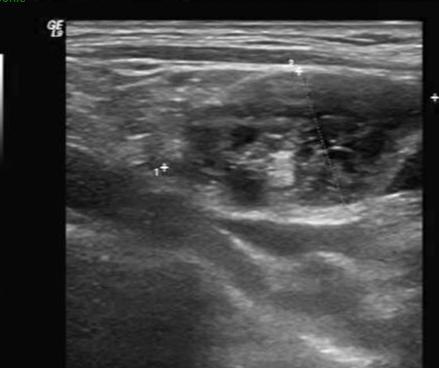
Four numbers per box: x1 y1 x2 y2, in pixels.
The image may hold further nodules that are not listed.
This is a B-mode ultrasound image of the thyroid gland.
Benign nodule (biopsy-confirmed): (162 71 424 210). It spans about three fifths of the image width.